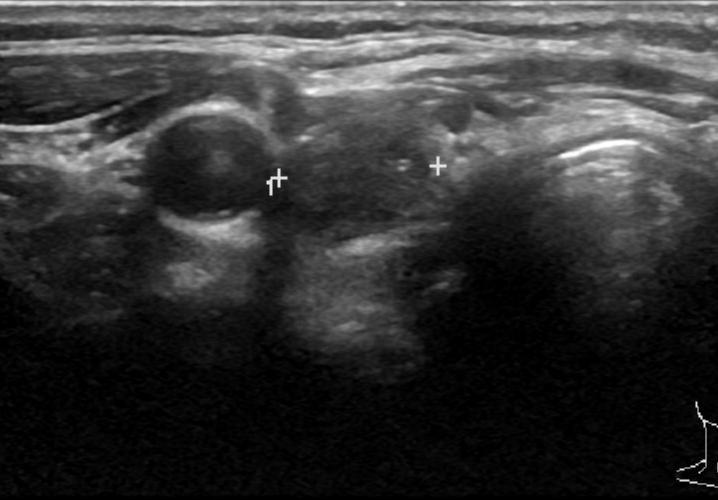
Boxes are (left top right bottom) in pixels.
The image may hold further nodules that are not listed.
Ultrasound of the thyroid gland, two-dimensional grey-scale view.
biopsy: malignant
nodule box: (284 126 426 234)